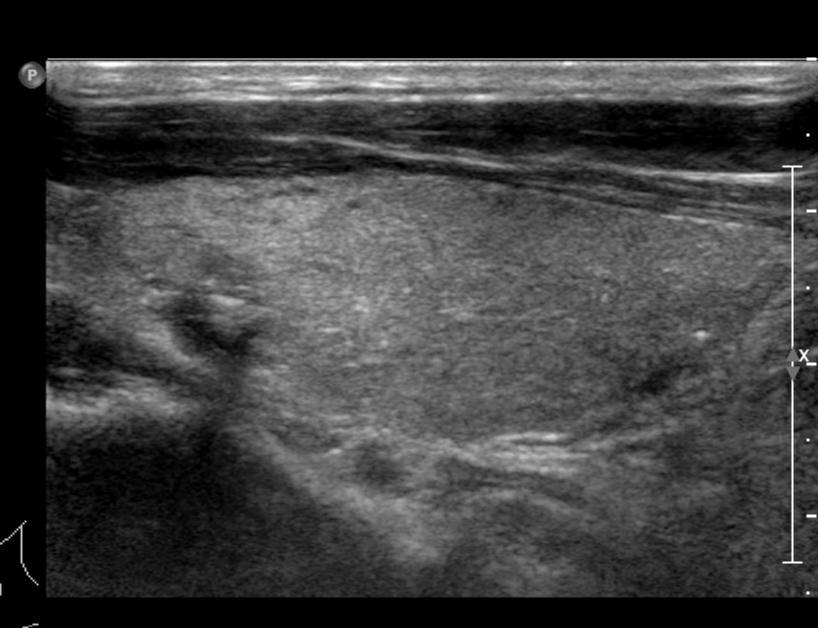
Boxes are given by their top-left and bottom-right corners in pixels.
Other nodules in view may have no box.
B-mode thyroid ultrasound.
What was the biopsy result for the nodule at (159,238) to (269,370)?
Malignant.